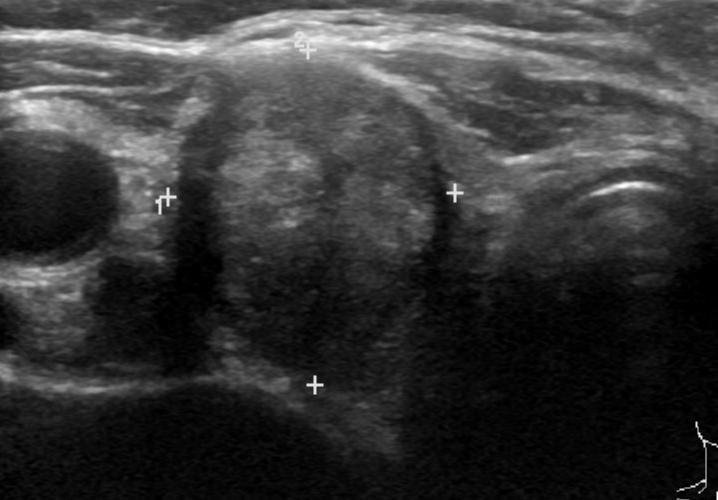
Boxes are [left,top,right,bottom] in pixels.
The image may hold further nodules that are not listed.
B-mode ultrasound of the thyroid.
The nodule is at [181,60,450,371]. Biopsy confirmed a malignant nodule.